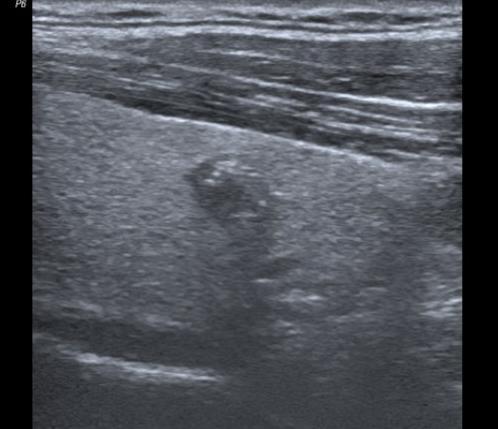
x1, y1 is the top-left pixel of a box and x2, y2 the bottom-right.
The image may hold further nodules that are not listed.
B-mode ultrasound of the thyroid.
There is a thyroid nodule at (x1=183 y1=141 x2=282 y2=223). Biopsy confirmed a malignant nodule.